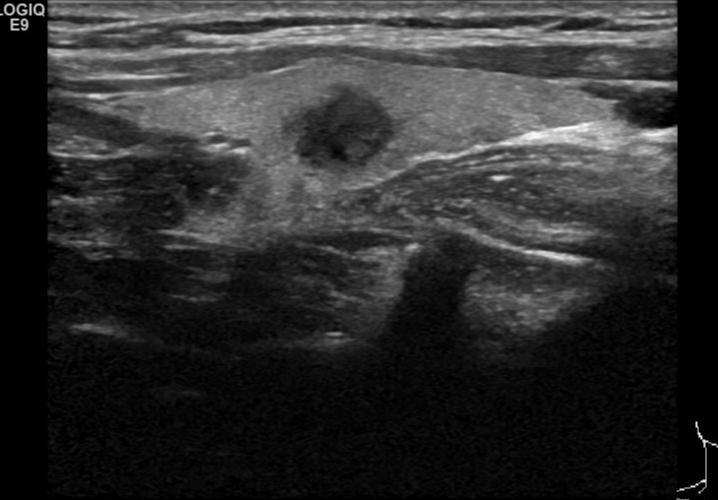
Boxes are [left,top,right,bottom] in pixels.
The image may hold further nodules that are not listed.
Still image from a thyroid ultrasound examination.
Finding: A thyroid nodule is seen at [276,74,409,188].
Outcome: Malignant nodule.